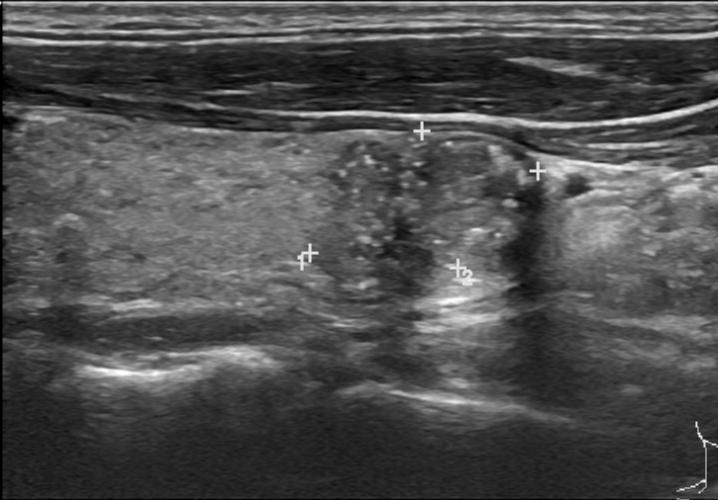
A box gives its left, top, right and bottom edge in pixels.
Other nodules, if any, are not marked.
This is a B-mode ultrasound image of the thyroid gland.
There is a thyroid nodule at [320, 130, 525, 280]. The biopsy-confirmed diagnosis is malignant.